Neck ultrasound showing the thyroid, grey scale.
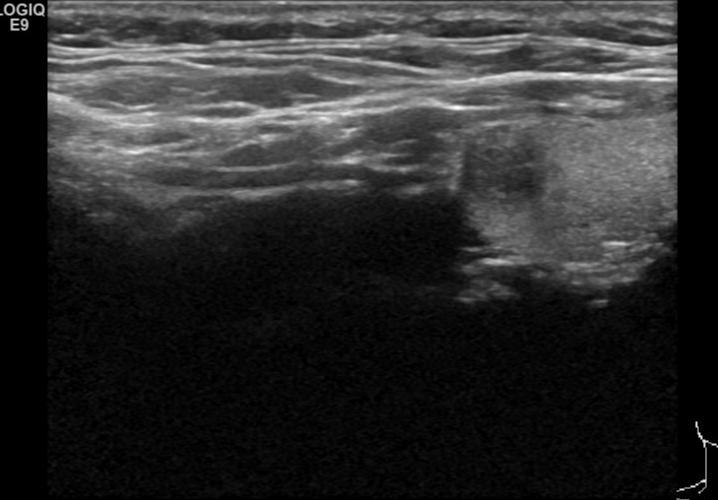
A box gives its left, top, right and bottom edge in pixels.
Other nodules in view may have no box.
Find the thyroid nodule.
At [457, 116, 561, 221].
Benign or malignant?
Biopsy showed a malignant nodule.